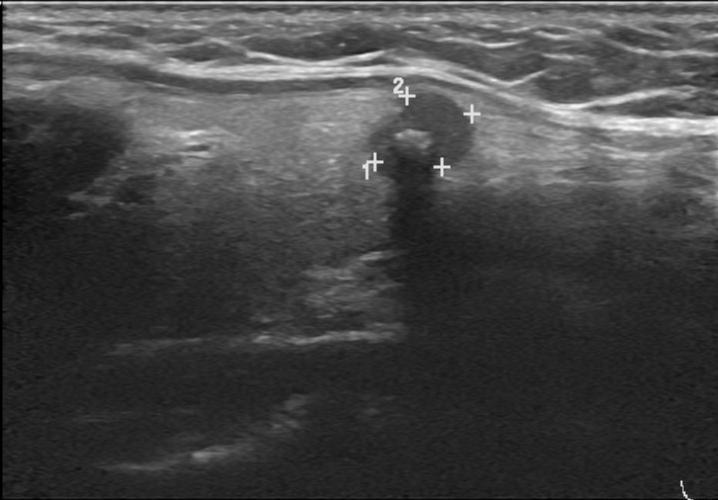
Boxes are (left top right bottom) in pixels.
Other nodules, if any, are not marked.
This is a B-mode ultrasound image of the thyroid gland.
nodule box: (369 93 477 178)
biopsy: malignant